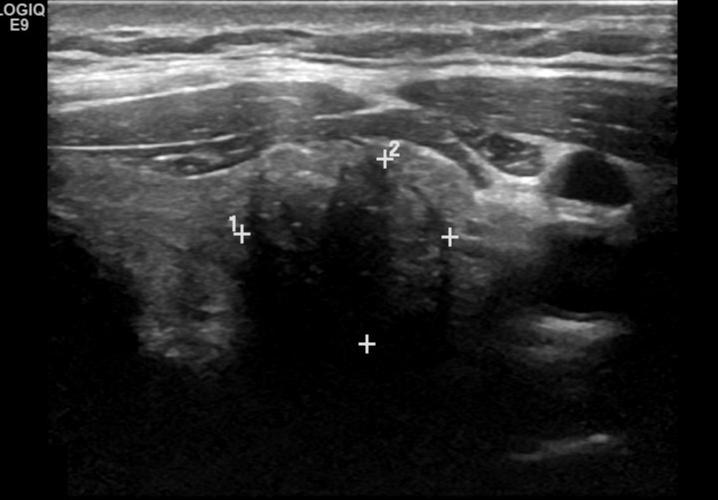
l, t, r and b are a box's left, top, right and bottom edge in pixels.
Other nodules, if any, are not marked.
Grey-scale thyroid ultrasound image.
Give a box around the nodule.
(l=243, t=155, r=440, b=328)
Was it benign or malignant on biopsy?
It was malignant on biopsy.